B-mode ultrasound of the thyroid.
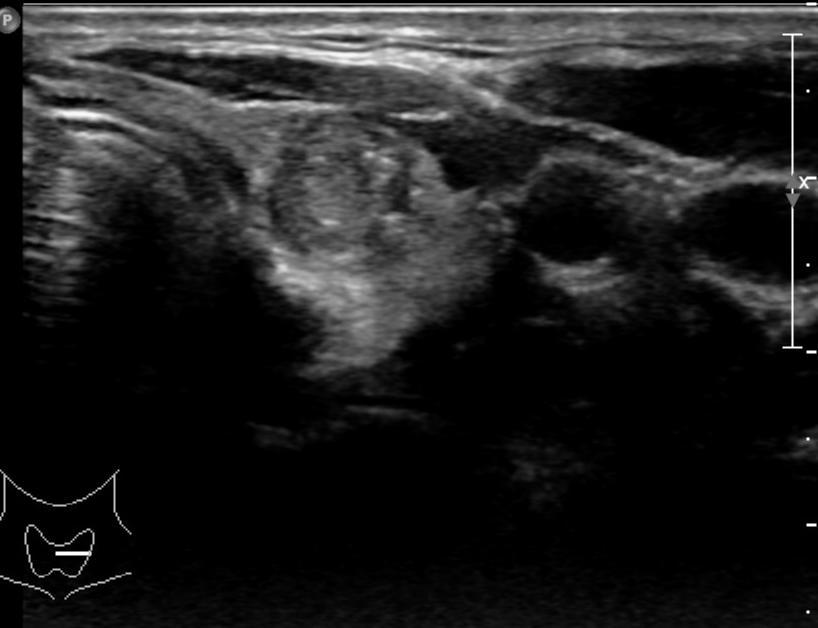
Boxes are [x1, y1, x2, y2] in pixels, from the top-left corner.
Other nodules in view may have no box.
FINDINGS
A nodule lies at [262, 112, 418, 267].
BIOPSY
Malignant.